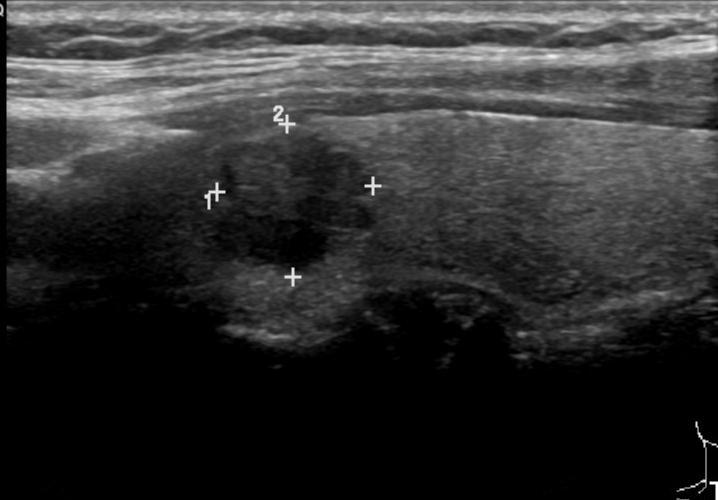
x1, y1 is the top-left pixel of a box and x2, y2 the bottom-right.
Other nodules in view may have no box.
B-mode thyroid ultrasound.
Biopsy-proven malignant nodule at (x1=209 y1=127 x2=372 y2=276).